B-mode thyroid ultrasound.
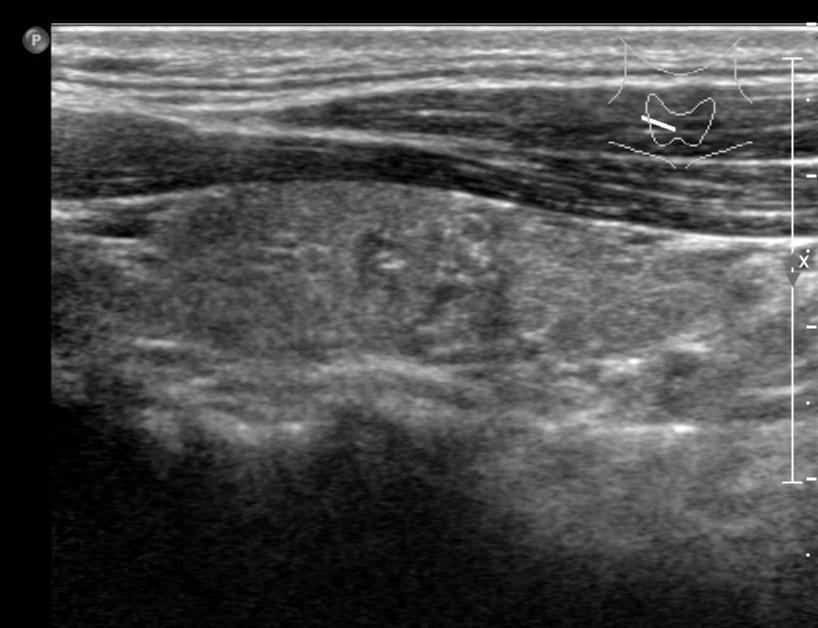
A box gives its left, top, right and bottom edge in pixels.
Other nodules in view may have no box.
A malignant thyroid nodule, confirmed by biopsy, at [358, 203, 513, 352].